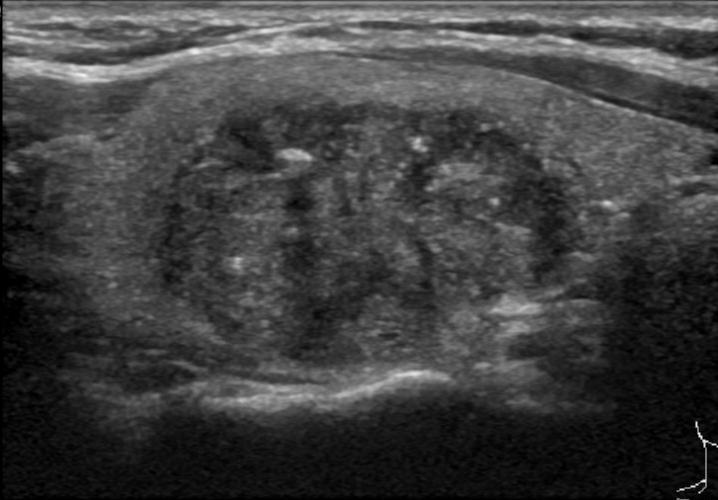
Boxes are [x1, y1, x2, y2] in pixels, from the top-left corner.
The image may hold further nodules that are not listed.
Grey-scale thyroid ultrasound image.
Findings: The nodule is at [140, 92, 603, 380].
Pathology: Malignant nodule.